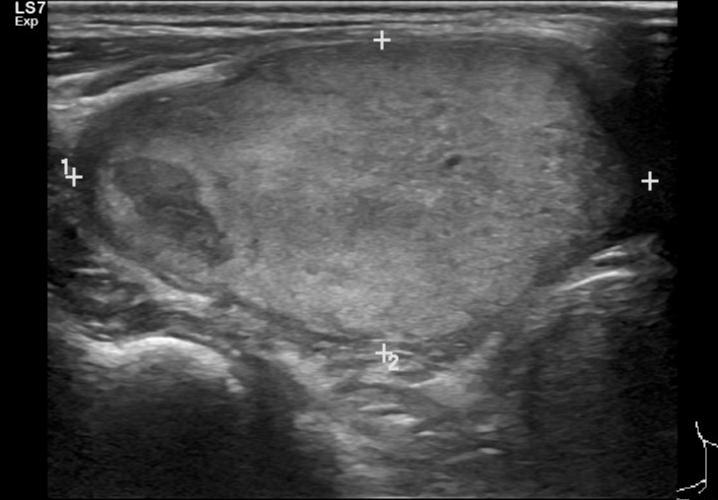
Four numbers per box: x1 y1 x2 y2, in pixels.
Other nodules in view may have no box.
Neck ultrasound showing the thyroid, grey scale.
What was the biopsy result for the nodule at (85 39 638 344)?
Biopsy showed a benign nodule.